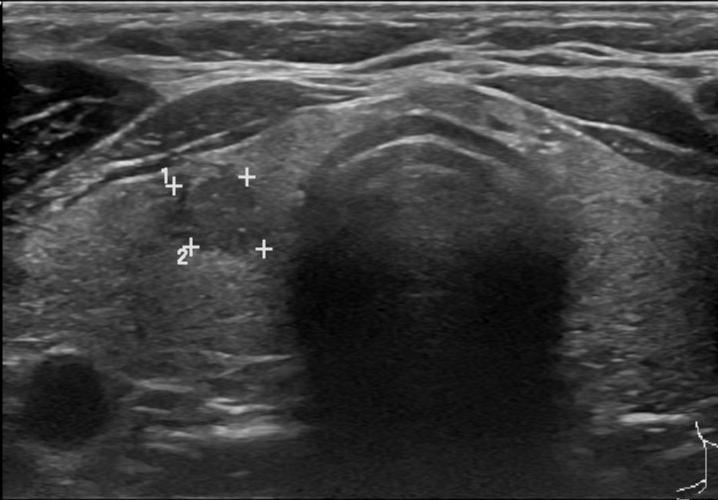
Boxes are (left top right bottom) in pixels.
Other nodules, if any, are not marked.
This is a B-mode ultrasound image of the thyroid gland.
A nodule lies at (179 166 261 257). Malignant on biopsy.